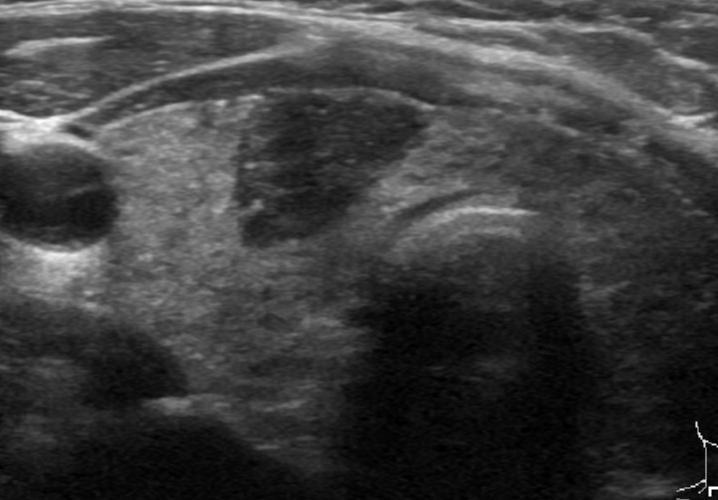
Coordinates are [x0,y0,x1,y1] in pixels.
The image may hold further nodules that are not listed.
This is a B-mode ultrasound image of the thyroid gland.
There is a thyroid nodule at [223,86,437,254]. Malignant on biopsy.